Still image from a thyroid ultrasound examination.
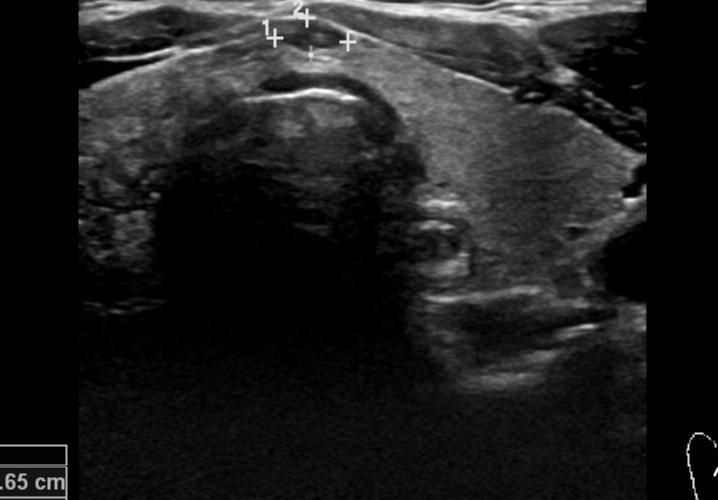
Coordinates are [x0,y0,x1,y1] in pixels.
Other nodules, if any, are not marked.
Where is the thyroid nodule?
[278,21,343,56]
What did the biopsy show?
Biopsy showed a benign nodule.